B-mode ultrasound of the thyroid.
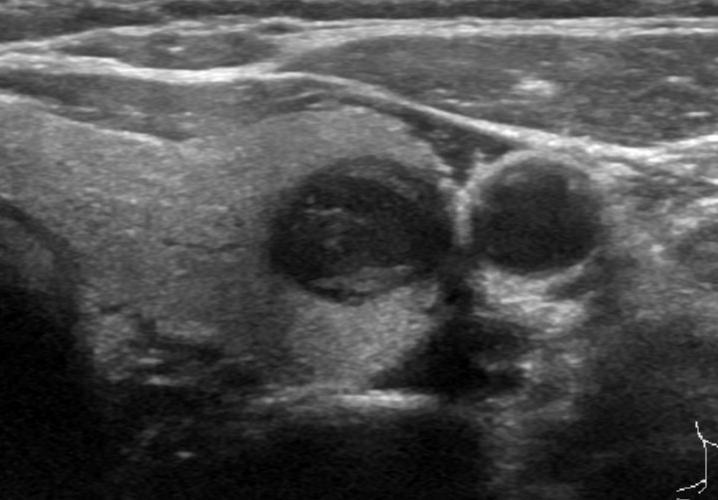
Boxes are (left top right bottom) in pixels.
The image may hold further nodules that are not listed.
Location: (259 140 461 310)
Pathology: malignant